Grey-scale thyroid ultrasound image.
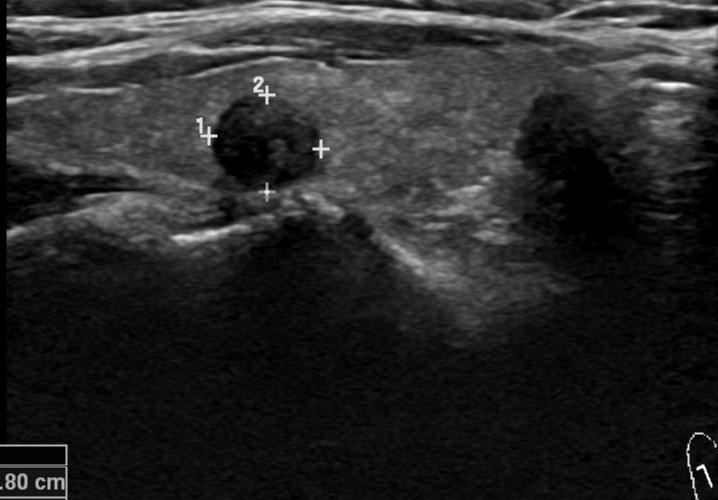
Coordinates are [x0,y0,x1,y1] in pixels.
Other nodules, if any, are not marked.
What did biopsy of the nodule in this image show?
It was benign on biopsy.
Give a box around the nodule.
At [208,87,317,195].